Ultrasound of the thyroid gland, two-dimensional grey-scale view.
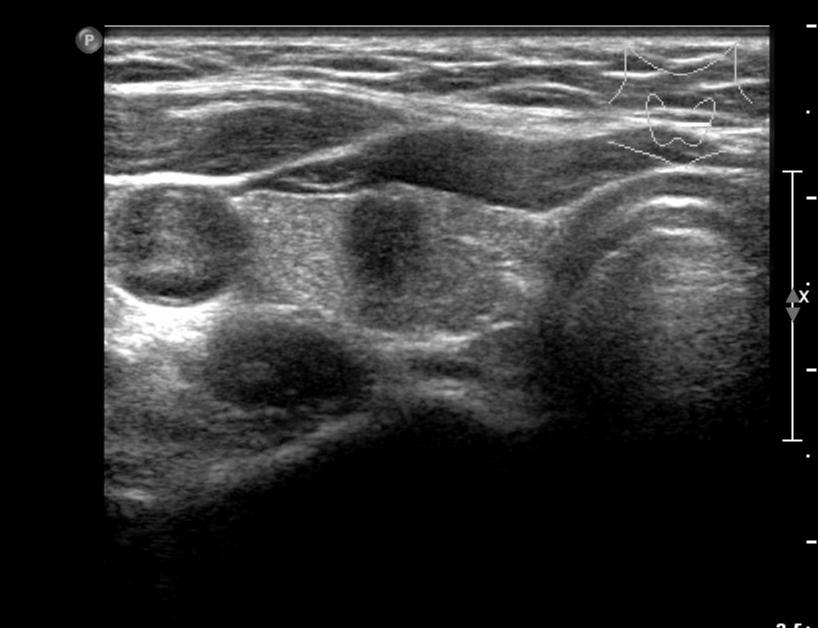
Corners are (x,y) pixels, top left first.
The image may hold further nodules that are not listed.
Ultrasound: Thyroid nodule at (337,187) to (438,303). It spans about an eighth of the image width.
Biopsy: Malignant.